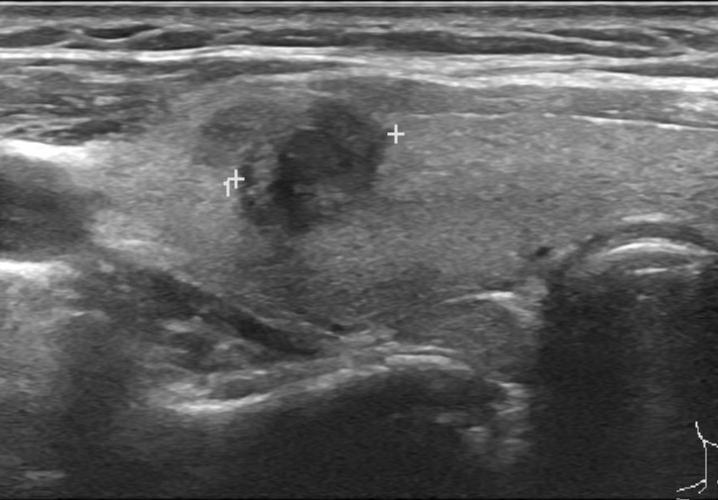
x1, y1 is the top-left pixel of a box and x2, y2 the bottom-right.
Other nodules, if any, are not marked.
Still image from a thyroid ultrasound examination.
There is a thyroid nodule at (x1=243 y1=93 x2=393 y2=238). The biopsy-confirmed diagnosis is malignant.